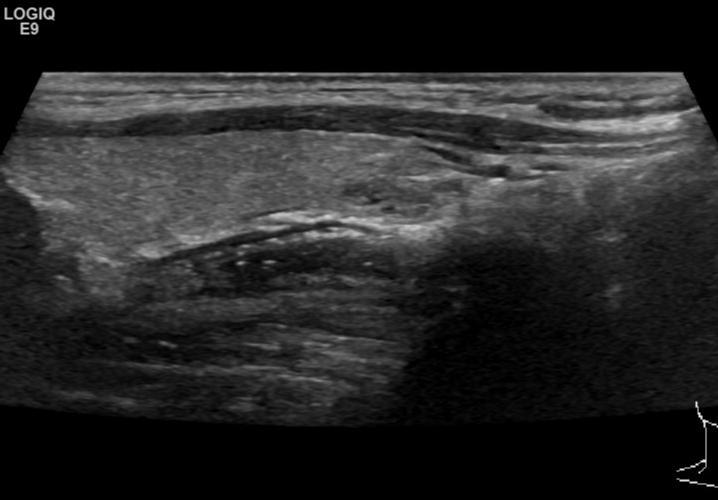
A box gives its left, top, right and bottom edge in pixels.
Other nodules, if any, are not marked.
Thyroid sonogram, B-mode.
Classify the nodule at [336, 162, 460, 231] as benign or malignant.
Benign on biopsy.